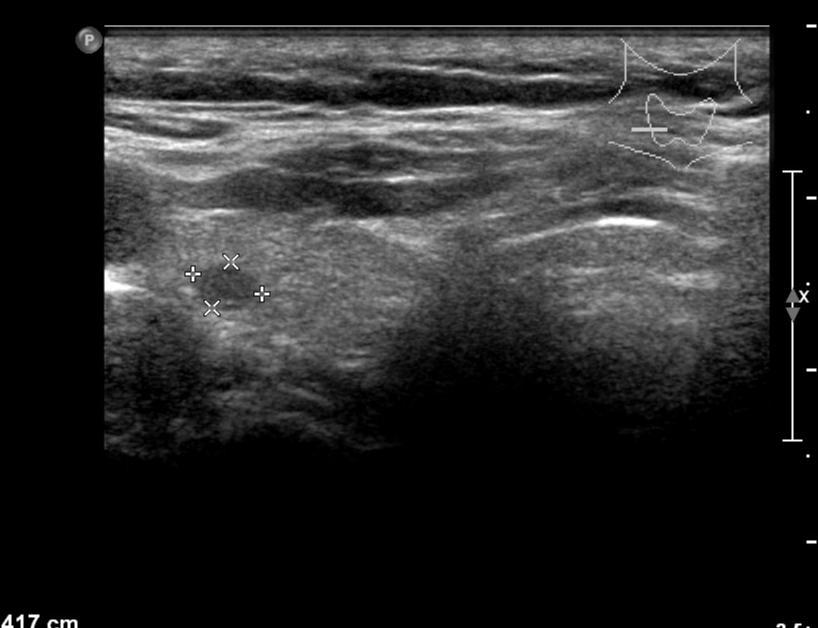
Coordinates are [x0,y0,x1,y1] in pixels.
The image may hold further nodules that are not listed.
Grey-scale thyroid ultrasound image.
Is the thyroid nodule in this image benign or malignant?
Benign.
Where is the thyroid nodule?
The nodule is at [192,261,259,313].